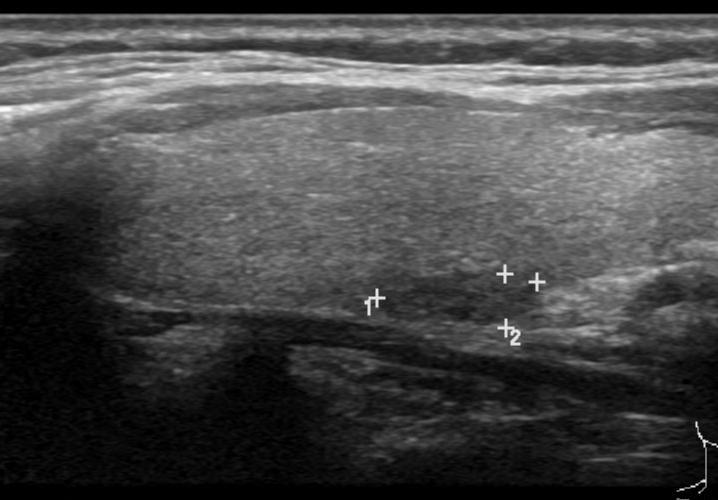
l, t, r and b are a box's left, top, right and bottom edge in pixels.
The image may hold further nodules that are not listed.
Neck ultrasound showing the thyroid, grey scale.
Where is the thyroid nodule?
(l=378, t=271, r=535, b=329)
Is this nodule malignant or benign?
Benign on biopsy.